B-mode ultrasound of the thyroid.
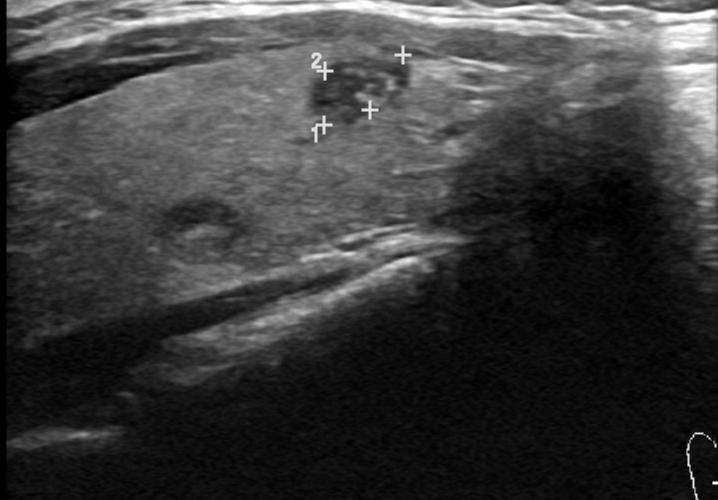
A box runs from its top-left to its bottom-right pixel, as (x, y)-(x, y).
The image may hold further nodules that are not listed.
Ultrasound: A thyroid nodule is seen at (306, 51)-(414, 124).
Biopsy: Malignant.